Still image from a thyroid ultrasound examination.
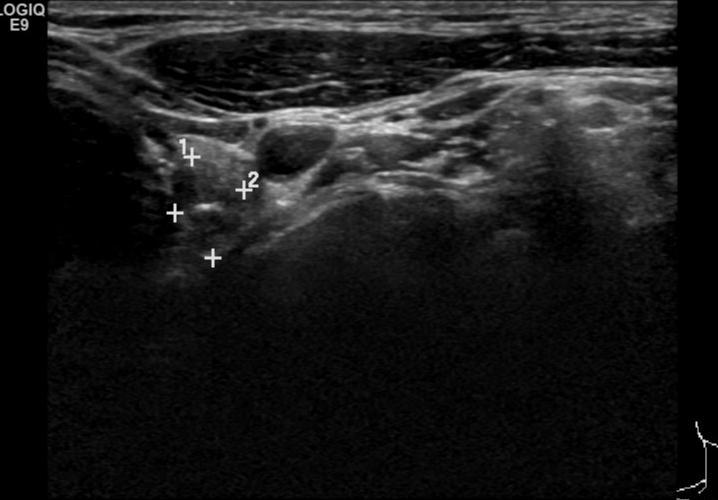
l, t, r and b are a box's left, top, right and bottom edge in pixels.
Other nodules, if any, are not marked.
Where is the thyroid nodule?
(l=172, t=153, r=244, b=249)
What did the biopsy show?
Biopsy showed a malignant nodule.